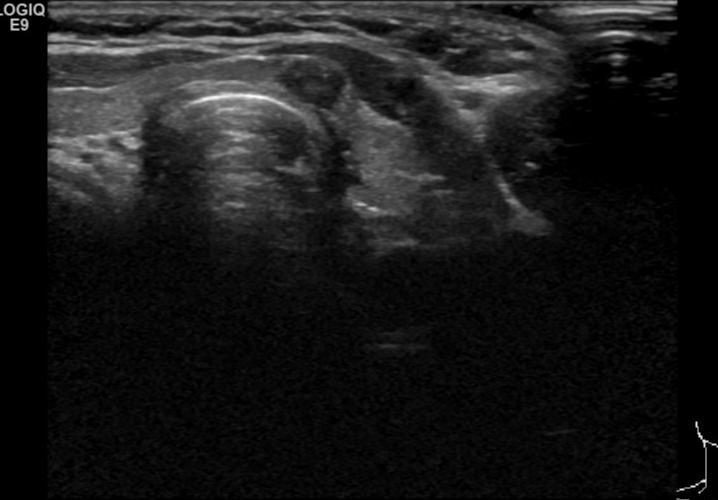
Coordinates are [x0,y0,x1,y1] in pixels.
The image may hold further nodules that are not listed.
Still image from a thyroid ultrasound examination.
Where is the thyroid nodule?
[275,52,351,115]
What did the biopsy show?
Malignant.